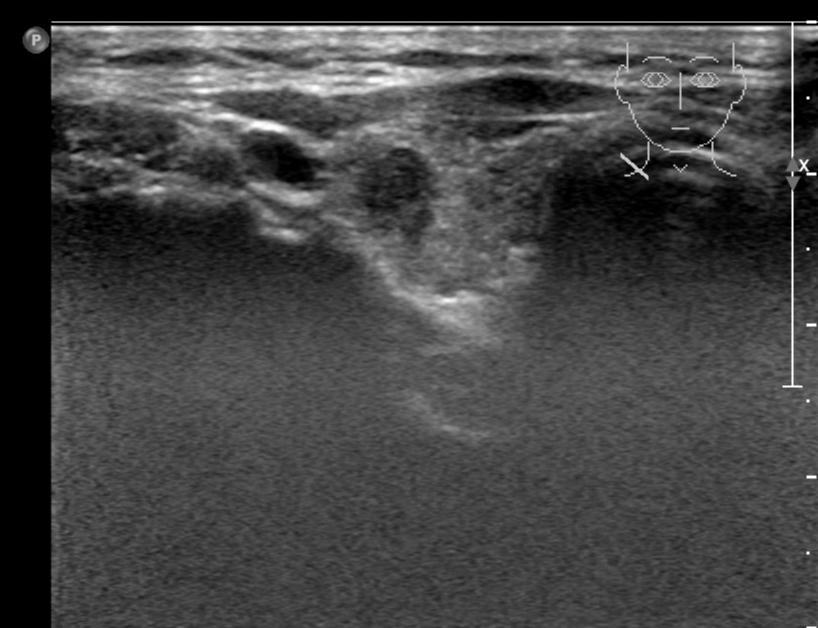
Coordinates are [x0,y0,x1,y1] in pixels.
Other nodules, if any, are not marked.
Still image from a thyroid ultrasound examination.
nodule box: [354,136,440,254]
biopsy: malignant